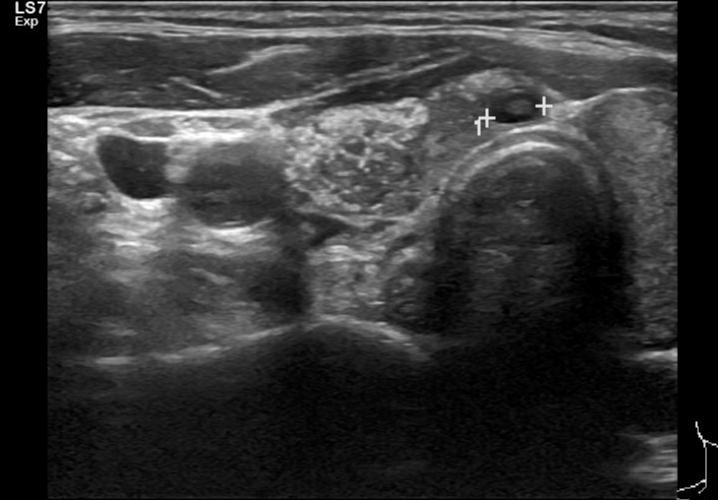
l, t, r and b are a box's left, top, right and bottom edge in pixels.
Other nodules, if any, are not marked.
Still image from a thyroid ultrasound examination.
nodule box: (l=488, t=90, r=539, b=130)
biopsy: benign